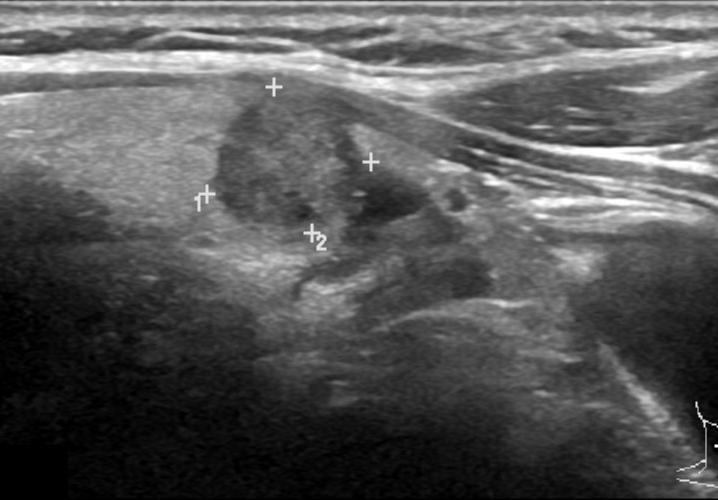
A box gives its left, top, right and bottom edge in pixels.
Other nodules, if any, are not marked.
B-mode thyroid ultrasound.
FINDINGS
The nodule is at [208, 91, 365, 232].
BIOPSY
Malignant.